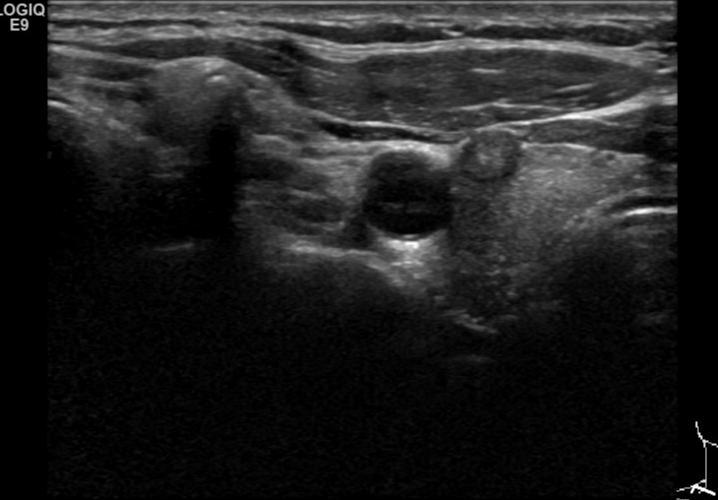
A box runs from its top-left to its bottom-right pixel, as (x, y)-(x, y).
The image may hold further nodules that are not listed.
Ultrasound of the thyroid gland, two-dimensional grey-scale view.
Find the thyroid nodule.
The nodule is at (448, 122)-(525, 187).
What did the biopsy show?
Biopsy showed a malignant nodule.